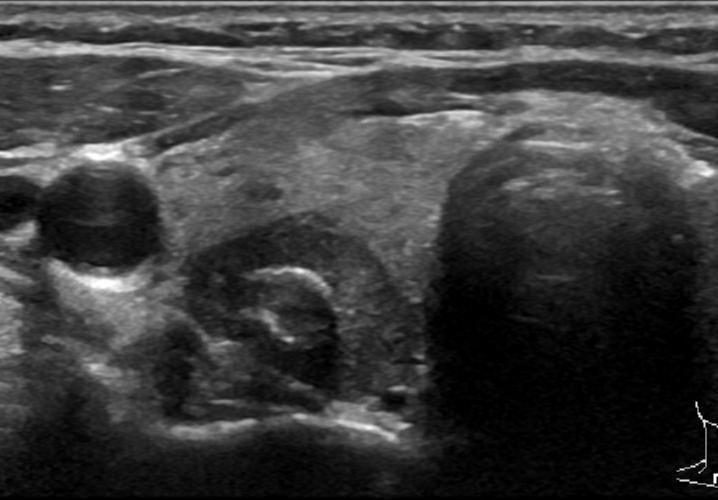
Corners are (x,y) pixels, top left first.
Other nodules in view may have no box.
B-mode thyroid ultrasound.
Thyroid nodule at (180,198) to (422,408). It was malignant on biopsy.